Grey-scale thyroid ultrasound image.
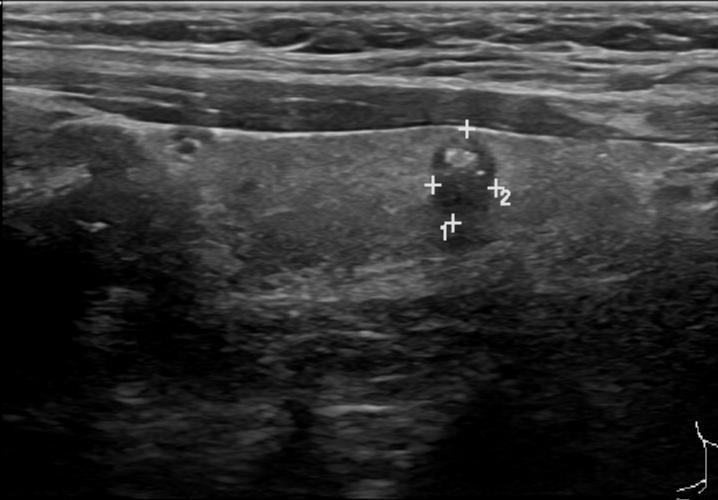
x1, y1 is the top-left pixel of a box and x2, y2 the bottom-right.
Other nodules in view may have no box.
Thyroid nodule at (x1=430 y1=130 x2=492 y2=212). The biopsy-confirmed diagnosis is malignant.